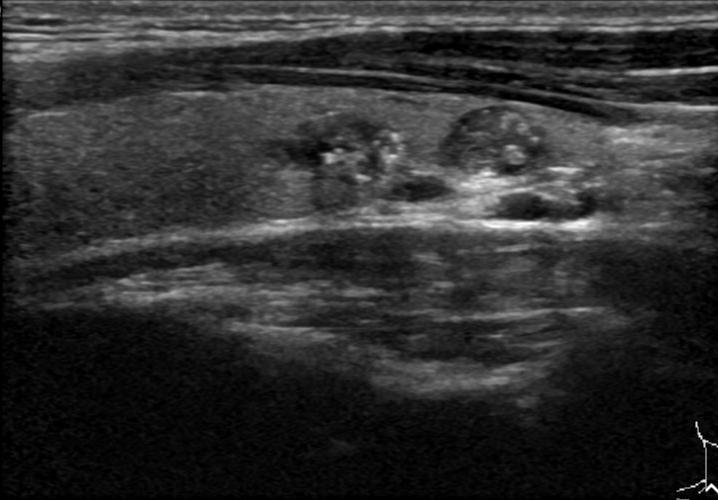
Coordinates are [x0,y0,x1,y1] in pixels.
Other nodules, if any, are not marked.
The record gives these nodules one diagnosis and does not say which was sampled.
Neck ultrasound showing the thyroid, grey scale.
{"nodules": [{"box": [288,105,418,204]}, {"box": [436,94,547,176]}], "recorded_diagnosis": "malignant"}